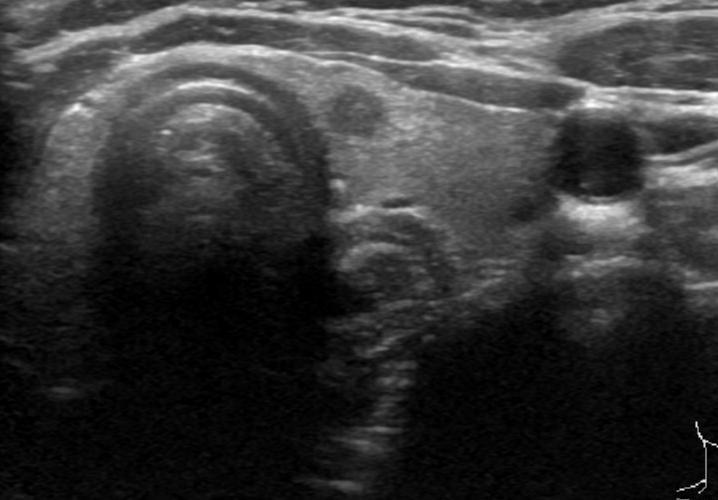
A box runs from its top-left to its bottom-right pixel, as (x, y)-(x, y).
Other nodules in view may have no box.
This is a B-mode ultrasound image of the thyroid gland.
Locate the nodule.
The nodule is at (323, 78)-(394, 149).
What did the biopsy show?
Biopsy showed a malignant nodule.